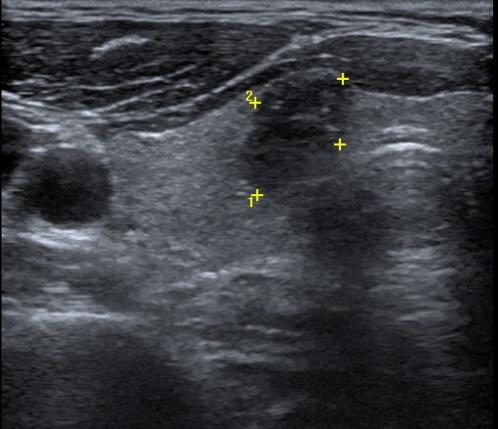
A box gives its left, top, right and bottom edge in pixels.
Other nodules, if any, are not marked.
B-mode ultrasound of the thyroid.
{"nodules": [{"box": [235, 66, 350, 199]}], "biopsy": "malignant"}